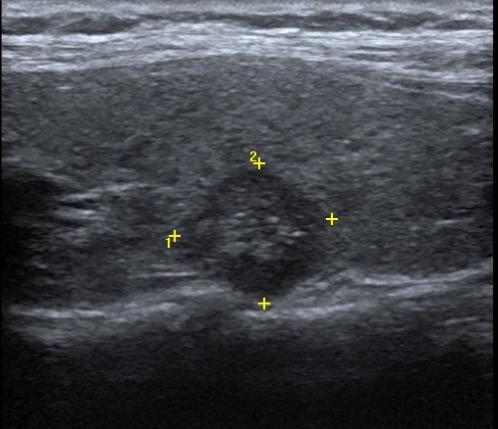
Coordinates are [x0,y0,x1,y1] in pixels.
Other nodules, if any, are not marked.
Thyroid sonogram, B-mode.
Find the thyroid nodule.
At [177,165,330,298].
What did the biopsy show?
Malignant on biopsy.